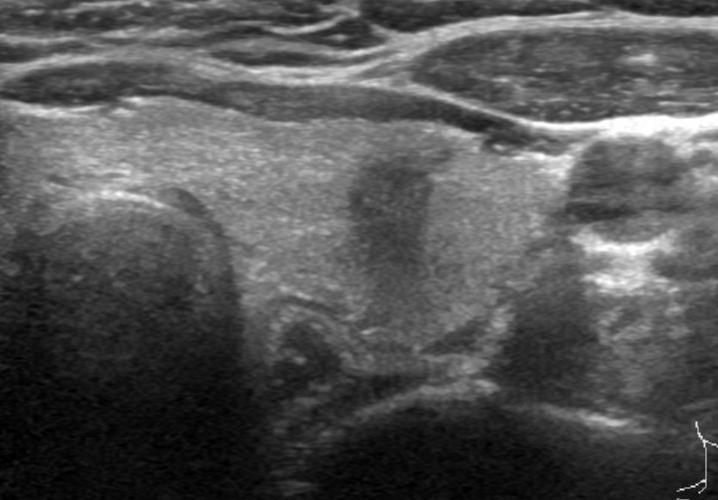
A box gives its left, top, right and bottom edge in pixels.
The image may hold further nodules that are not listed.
B-mode ultrasound of the thyroid.
A nodule lies at [332, 142, 446, 250]. Biopsy confirmed a malignant nodule.